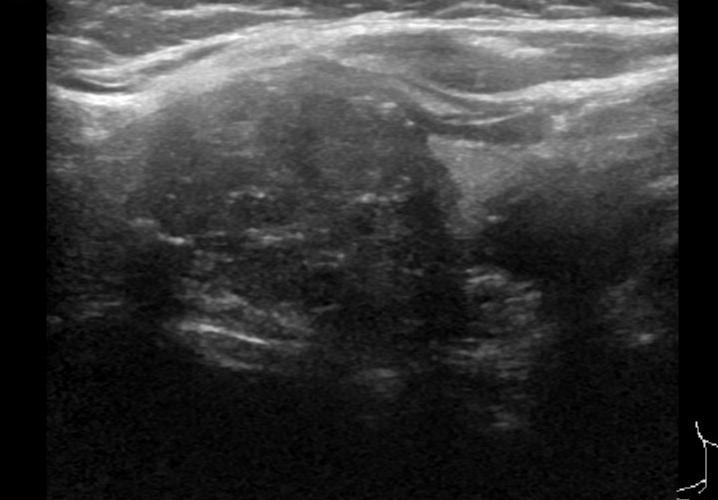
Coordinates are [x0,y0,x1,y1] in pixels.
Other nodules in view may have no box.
Grey-scale thyroid ultrasound image.
A thyroid nodule occupies [141,78,471,316]. Malignant on biopsy.